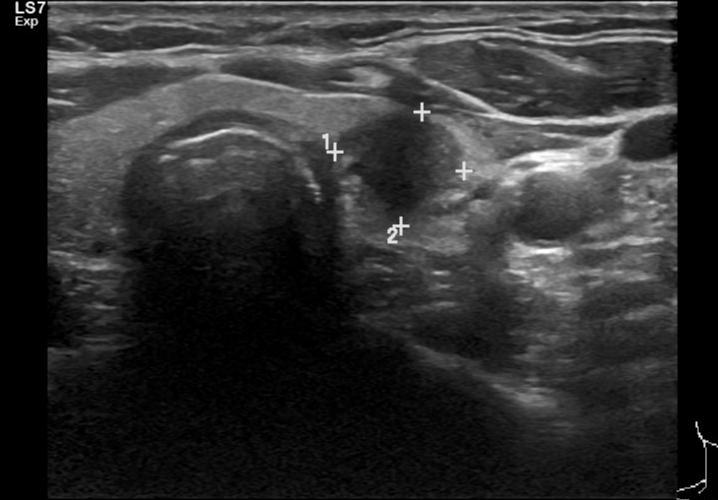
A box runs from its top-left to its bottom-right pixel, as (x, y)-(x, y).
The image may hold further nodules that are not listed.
B-mode thyroid ultrasound.
FINDINGS
A nodule lies at (340, 113)-(461, 219).
BIOPSY
Malignant.